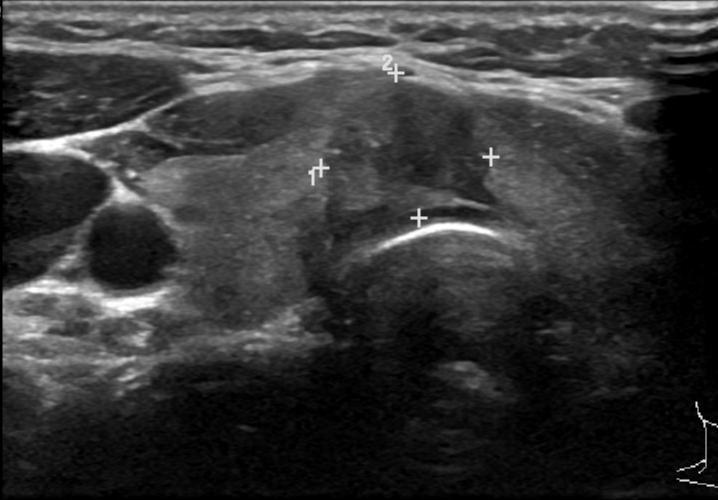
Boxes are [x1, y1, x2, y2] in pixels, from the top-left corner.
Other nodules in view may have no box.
B-mode ultrasound of the thyroid.
{"nodules": [{"box": [324, 76, 480, 210]}], "biopsy": "malignant"}